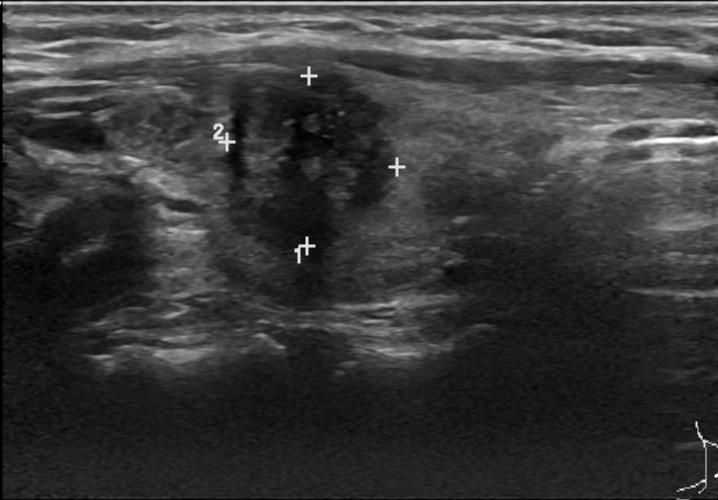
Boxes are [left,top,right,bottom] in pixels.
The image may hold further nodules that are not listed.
This is a B-mode ultrasound image of the thyroid gland.
Location: [228,71,390,250]
Pathology: malignant